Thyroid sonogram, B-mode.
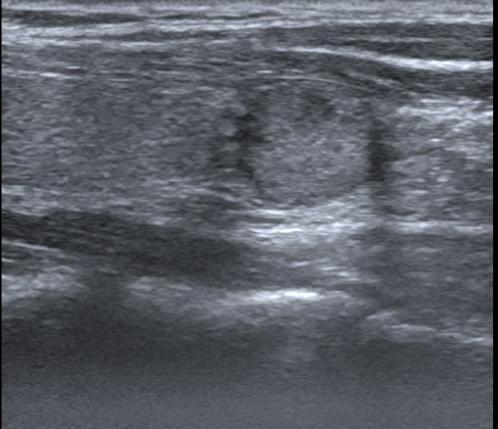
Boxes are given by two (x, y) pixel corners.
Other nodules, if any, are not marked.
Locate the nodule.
At (227, 60)-(394, 212).
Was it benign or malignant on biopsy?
Malignant on biopsy.